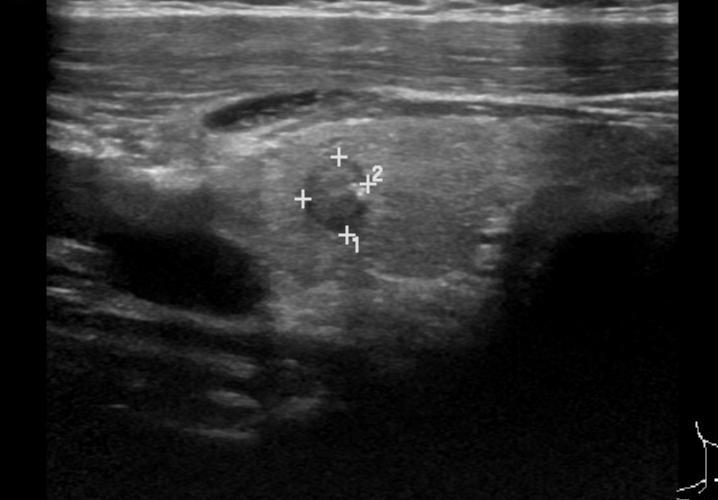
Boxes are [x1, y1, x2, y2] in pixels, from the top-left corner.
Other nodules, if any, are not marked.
Ultrasound of the thyroid gland, two-dimensional grey-scale view.
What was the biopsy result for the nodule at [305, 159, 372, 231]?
Malignant.